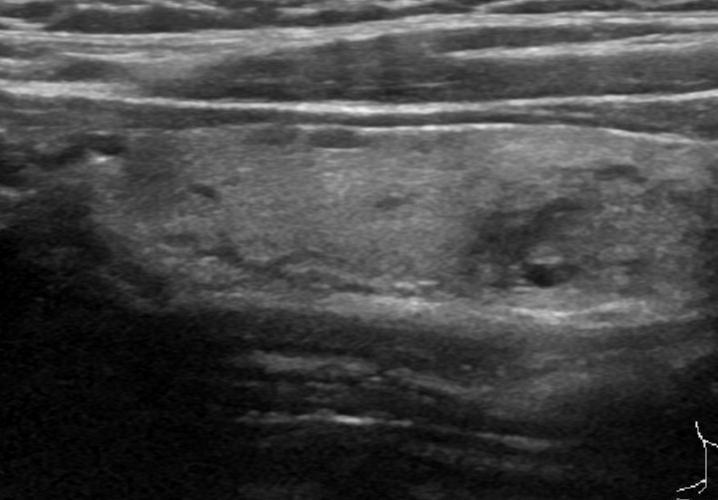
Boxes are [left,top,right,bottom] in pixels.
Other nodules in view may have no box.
Thyroid sonogram, B-mode.
Biopsy result: benign
Nodule: [461,151,718,307]